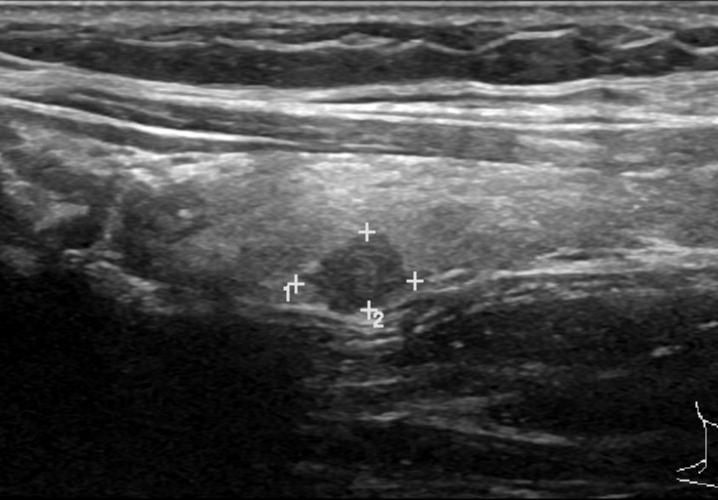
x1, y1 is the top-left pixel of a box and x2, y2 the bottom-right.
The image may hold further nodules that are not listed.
Still image from a thyroid ultrasound examination.
Ultrasound: The nodule is at (x1=305 y1=226 x2=406 y2=308).
Biopsy: Malignant.